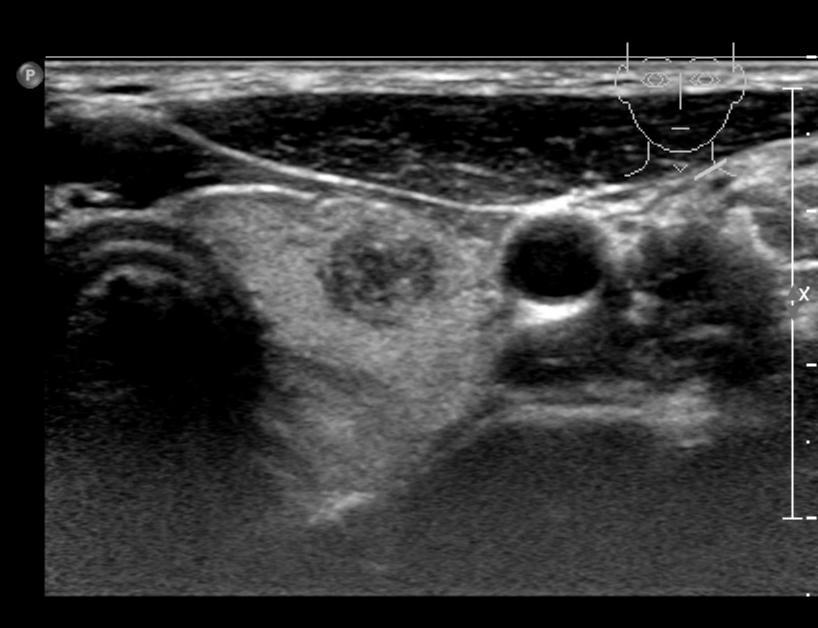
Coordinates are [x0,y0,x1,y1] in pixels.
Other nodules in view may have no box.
Grey-scale thyroid ultrasound image.
{"nodules": [{"box": [320,207,447,333]}], "biopsy": "malignant"}